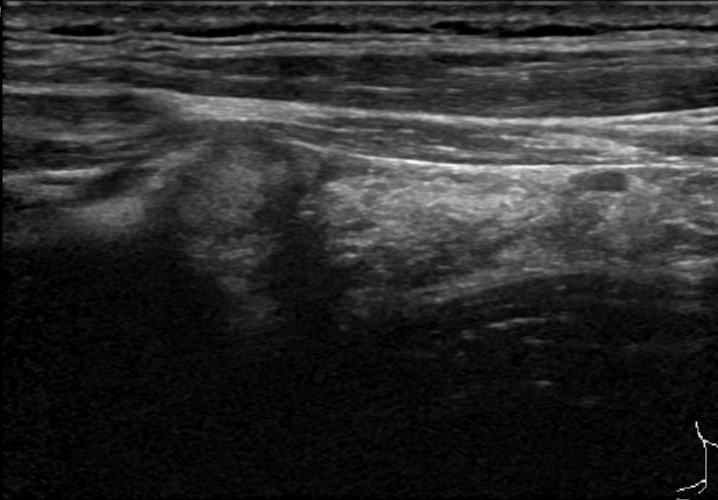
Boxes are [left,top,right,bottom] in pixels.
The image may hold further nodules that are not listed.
Ultrasound of the thyroid gland, two-dimensional grey-scale view.
Ultrasound: A thyroid nodule occupies [151,129,313,252].
Biopsy: Benign nodule.